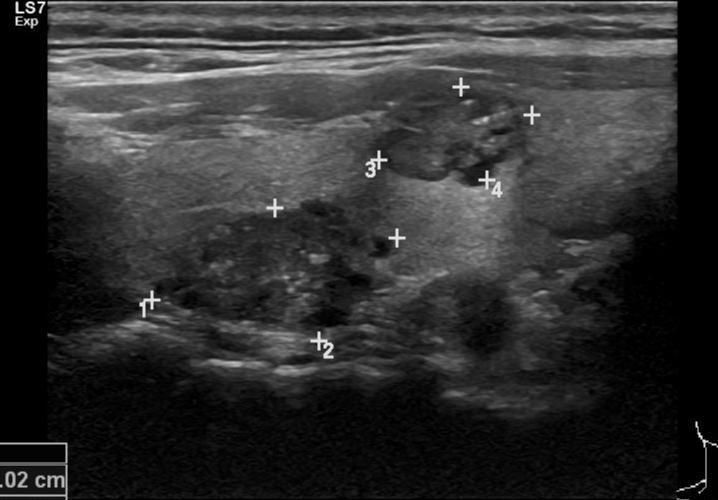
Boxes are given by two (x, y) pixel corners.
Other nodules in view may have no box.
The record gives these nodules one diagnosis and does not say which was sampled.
B-mode thyroid ultrasound.
nodule box 1: (160, 206)-(387, 331)
nodule box 2: (376, 88)-(530, 184)
nodule box 3: (410, 264)-(518, 360)
diagnosis: malignant (for the image as a whole)